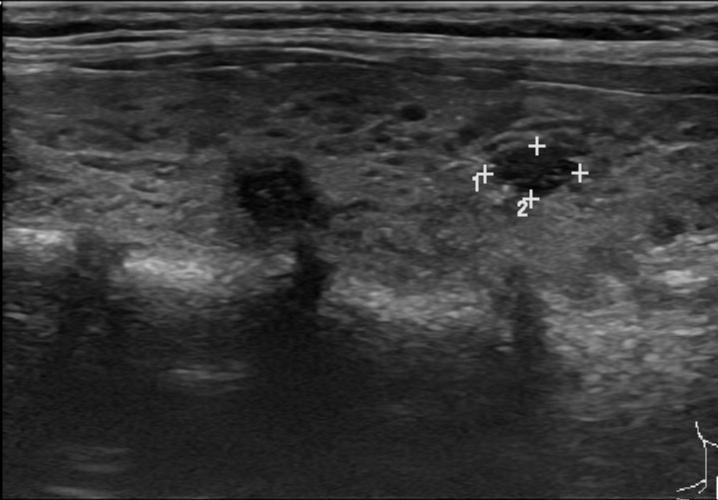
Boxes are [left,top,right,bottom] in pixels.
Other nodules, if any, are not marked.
Ultrasound of the thyroid gland, two-dimensional grey-scale view.
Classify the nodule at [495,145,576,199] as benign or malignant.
Biopsy showed a malignant nodule.